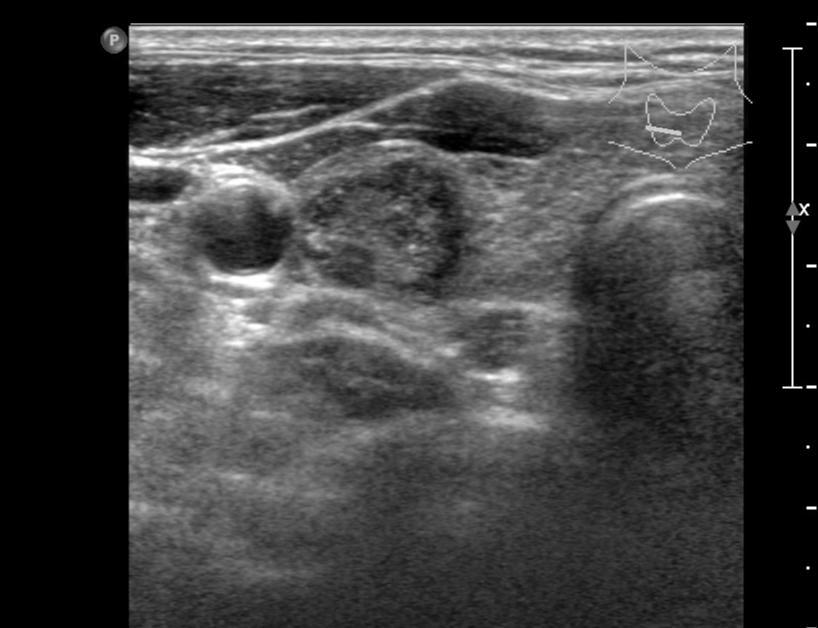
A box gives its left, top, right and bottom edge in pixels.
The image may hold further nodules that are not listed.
Ultrasound of the thyroid gland, two-dimensional grey-scale view.
There is a thyroid nodule at [301, 156, 469, 306]. Malignant on biopsy.